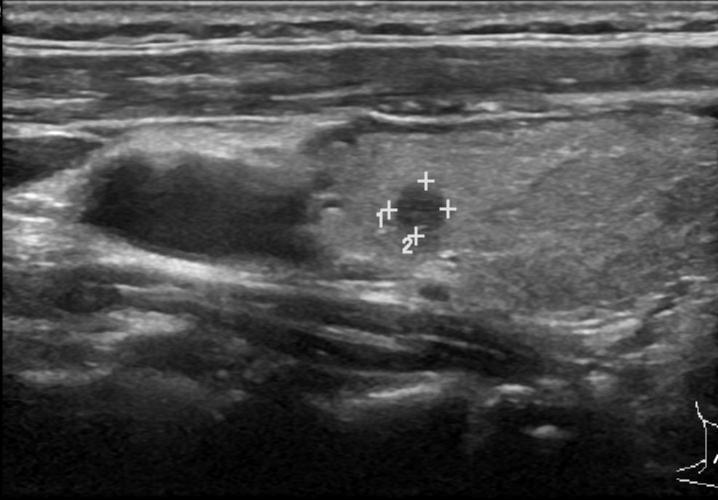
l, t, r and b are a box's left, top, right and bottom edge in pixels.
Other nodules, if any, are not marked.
Still image from a thyroid ultrasound examination.
Nodule: (l=393, t=182, r=444, b=232)
Biopsy result: malignant